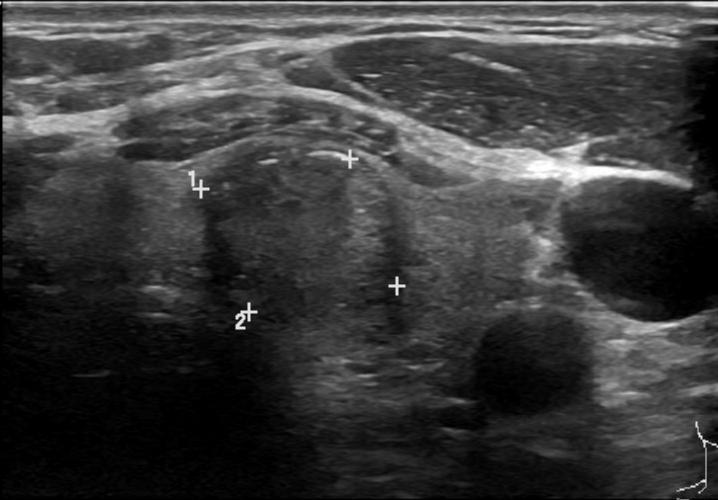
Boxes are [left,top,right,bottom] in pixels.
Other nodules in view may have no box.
This is a B-mode ultrasound image of the thyroid gland.
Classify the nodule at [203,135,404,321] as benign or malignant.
Malignant.